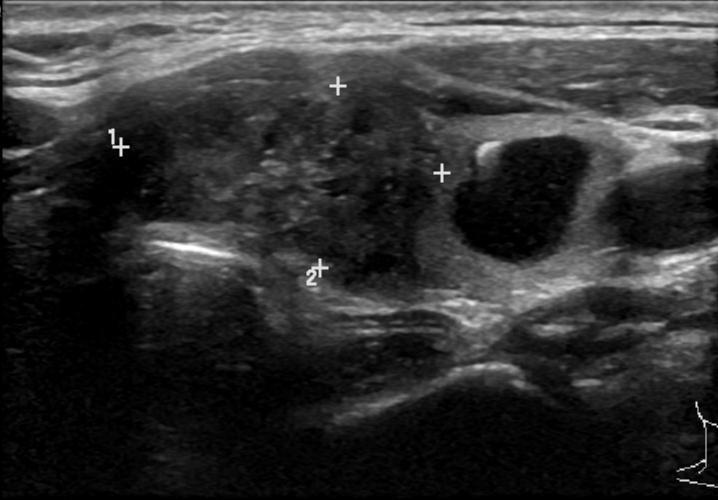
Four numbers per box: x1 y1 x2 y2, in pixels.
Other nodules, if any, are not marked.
B-mode thyroid ultrasound.
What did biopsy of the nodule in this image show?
Malignant.
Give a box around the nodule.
The nodule is at (125 78 428 260).